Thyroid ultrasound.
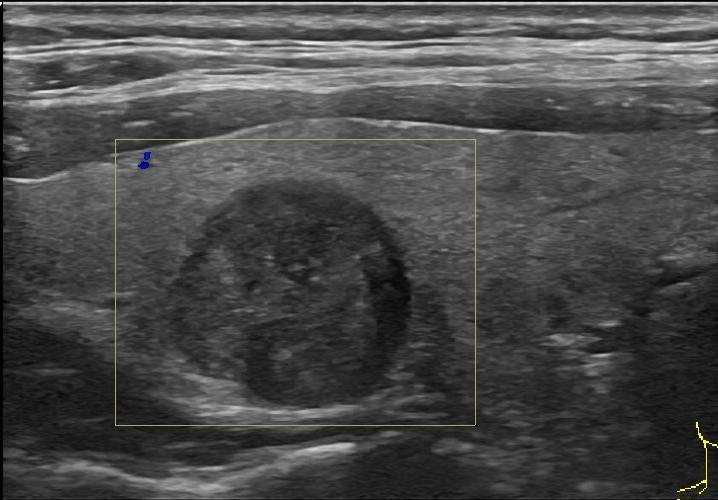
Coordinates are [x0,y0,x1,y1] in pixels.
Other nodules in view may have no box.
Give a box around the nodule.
At [165,170,425,409].
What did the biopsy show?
It was malignant on biopsy.